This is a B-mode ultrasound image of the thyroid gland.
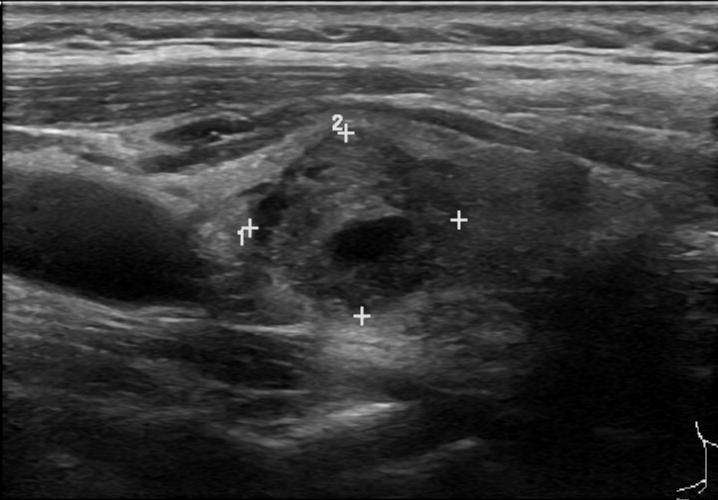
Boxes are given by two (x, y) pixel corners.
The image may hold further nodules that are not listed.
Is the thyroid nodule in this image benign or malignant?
Malignant.
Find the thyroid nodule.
The nodule is at (241, 129)-(457, 308).